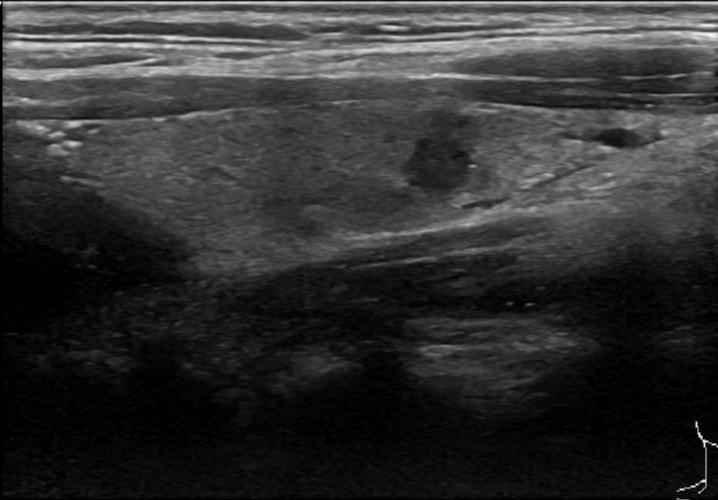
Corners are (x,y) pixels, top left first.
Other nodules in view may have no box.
Grey-scale thyroid ultrasound image.
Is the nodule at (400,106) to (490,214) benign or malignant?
It was malignant on biopsy.